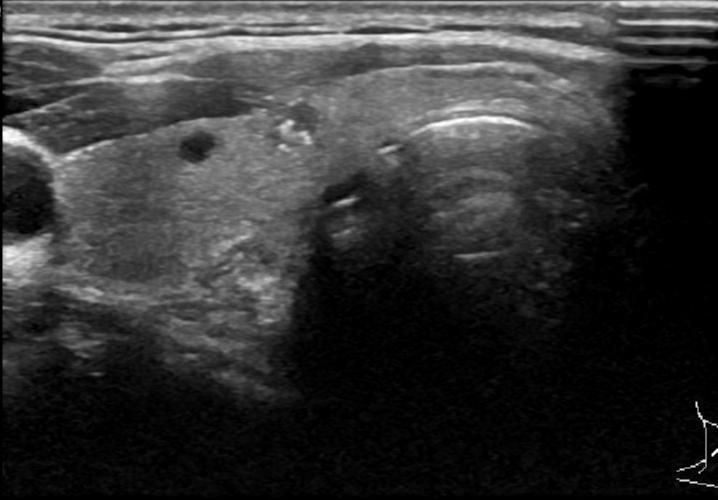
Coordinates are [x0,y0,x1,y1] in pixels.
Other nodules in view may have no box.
Grey-scale thyroid ultrasound image.
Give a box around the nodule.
[168,123,220,166]
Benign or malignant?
Biopsy showed a benign nodule.